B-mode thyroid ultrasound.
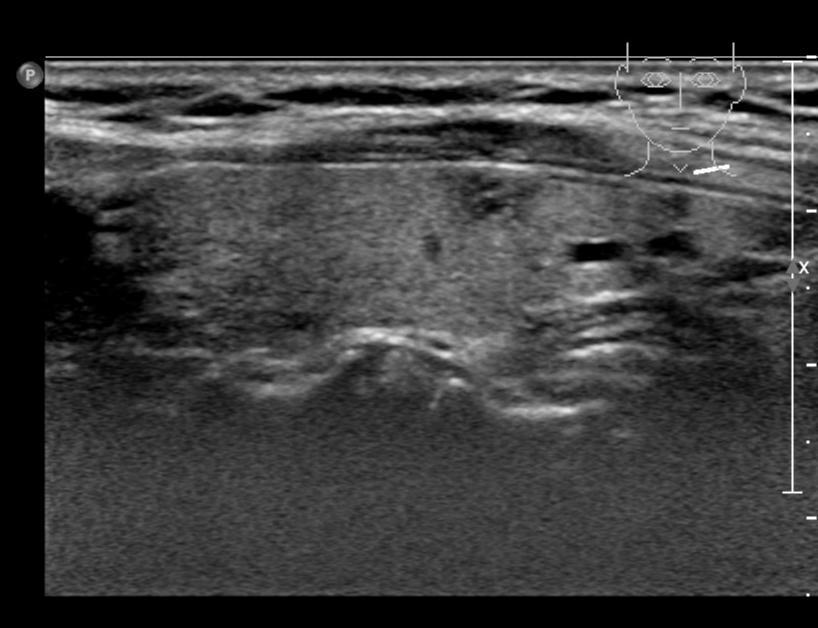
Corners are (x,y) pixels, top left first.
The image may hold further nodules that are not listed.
There is a thyroid nodule at (412,214) to (449,279). The biopsy-confirmed diagnosis is malignant.